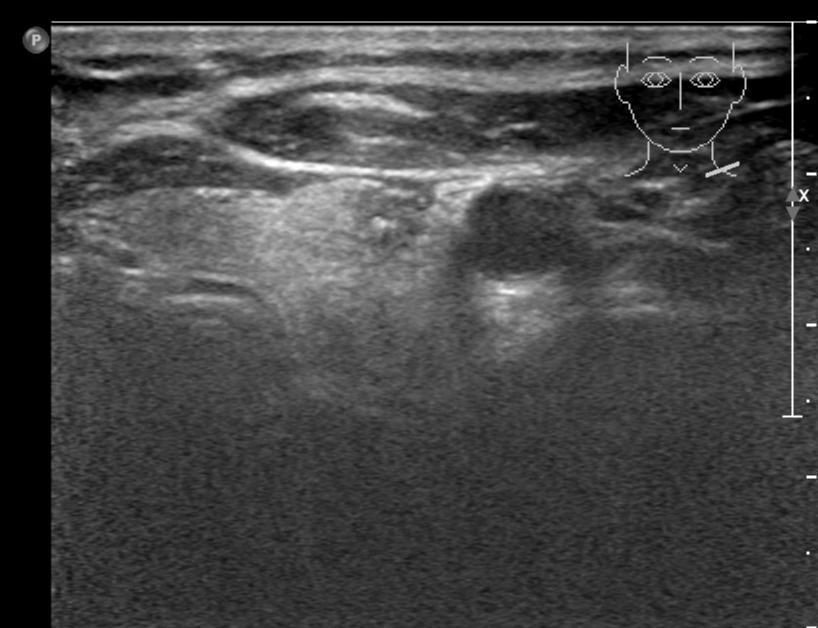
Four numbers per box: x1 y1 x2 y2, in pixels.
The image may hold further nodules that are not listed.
Still image from a thyroid ultrasound examination.
biopsy: malignant
nodule box: (343 179 443 261)